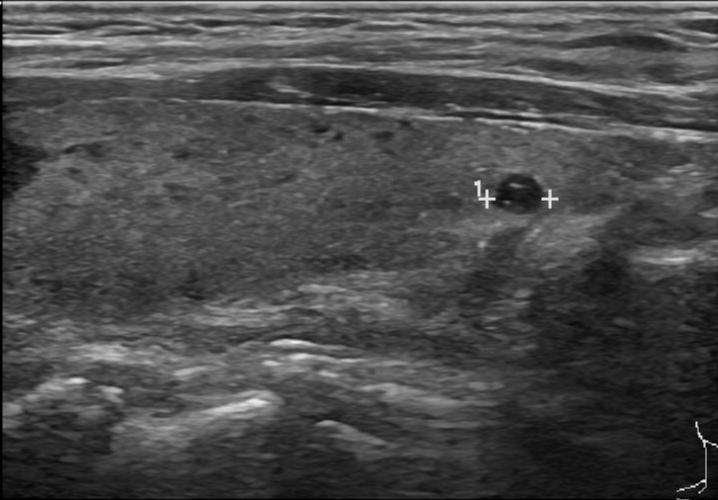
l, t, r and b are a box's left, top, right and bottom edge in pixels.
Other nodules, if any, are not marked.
This is a B-mode ultrasound image of the thyroid gland.
Findings: There is a thyroid nodule at (l=488, t=164, r=545, b=219). It spans less than a tenth of the image width.
Pathology: Benign nodule.